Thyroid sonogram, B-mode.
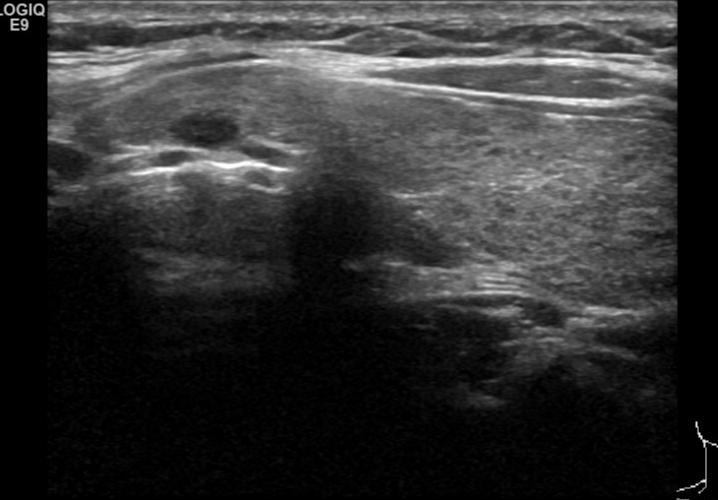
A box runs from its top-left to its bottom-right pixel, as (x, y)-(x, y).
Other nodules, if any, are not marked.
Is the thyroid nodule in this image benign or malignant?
Benign on biopsy.
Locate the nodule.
The nodule is at (167, 109)-(252, 160).